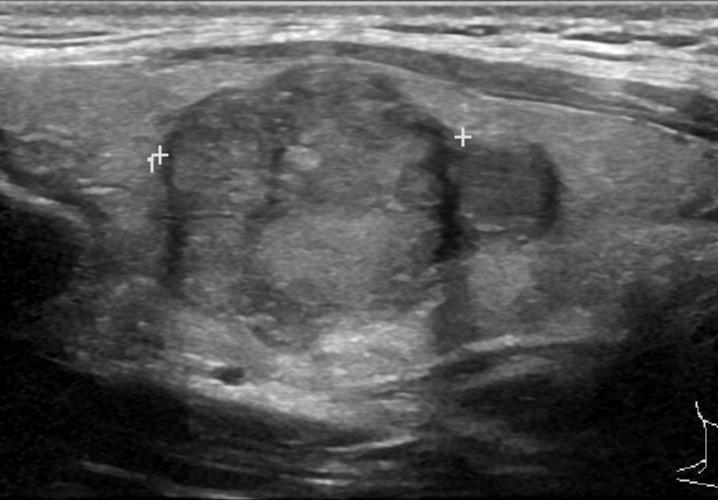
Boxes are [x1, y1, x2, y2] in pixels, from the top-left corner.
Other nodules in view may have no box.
Neck ultrasound showing the thyroid, grey scale.
Thyroid nodule at [161, 53, 462, 352]. Biopsy confirmed a malignant nodule.